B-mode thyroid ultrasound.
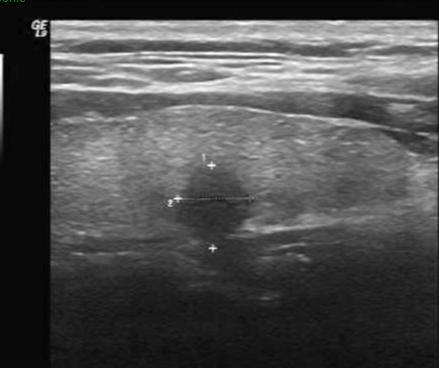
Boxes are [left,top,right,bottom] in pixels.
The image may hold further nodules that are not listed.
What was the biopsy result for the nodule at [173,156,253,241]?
Malignant.